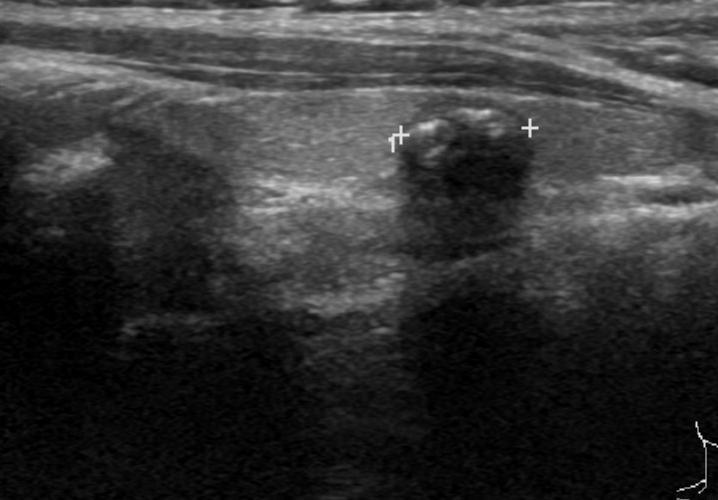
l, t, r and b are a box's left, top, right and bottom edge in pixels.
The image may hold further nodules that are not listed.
Neck ultrasound showing the thyroid, grey scale.
The nodule is at (l=405, t=99, r=521, b=179). Biopsy confirmed a malignant nodule.